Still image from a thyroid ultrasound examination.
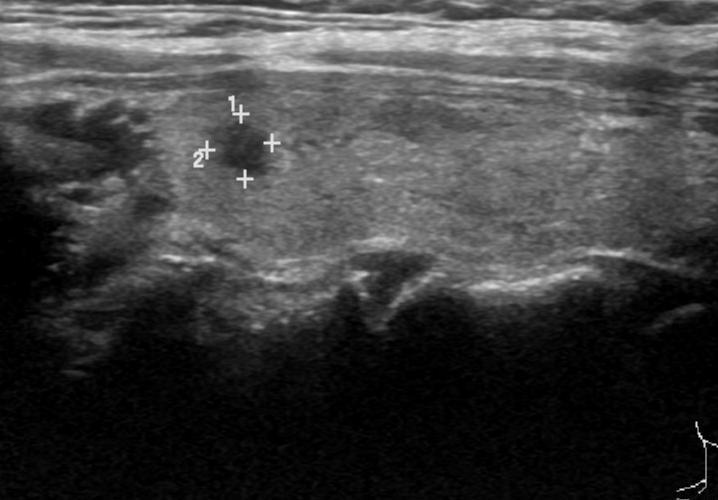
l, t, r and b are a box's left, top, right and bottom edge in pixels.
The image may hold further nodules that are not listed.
Findings: A thyroid nodule occupies (l=215, t=118, r=268, b=172).
Pathology: Malignant nodule.